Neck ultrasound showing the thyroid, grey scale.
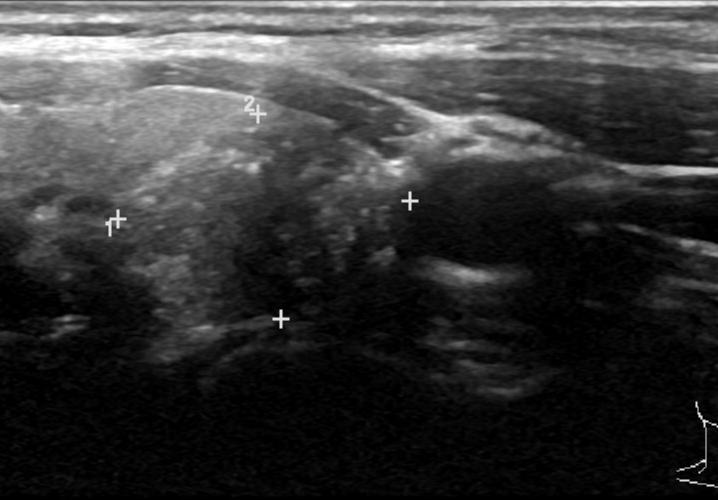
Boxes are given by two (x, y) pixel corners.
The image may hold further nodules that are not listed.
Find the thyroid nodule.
The nodule is at (118, 123)-(400, 315).
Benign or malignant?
Malignant on biopsy.